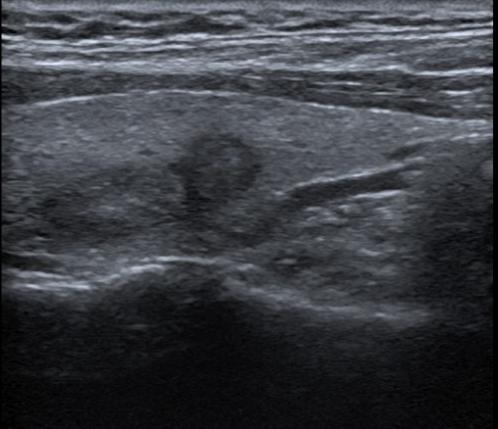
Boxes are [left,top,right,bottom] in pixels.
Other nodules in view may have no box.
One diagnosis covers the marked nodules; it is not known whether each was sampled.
Still image from a thyroid ultrasound examination.
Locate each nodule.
[40,159,196,251]; [168,127,265,219] (left to right).
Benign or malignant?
One diagnosis is recorded for this image: malignant.